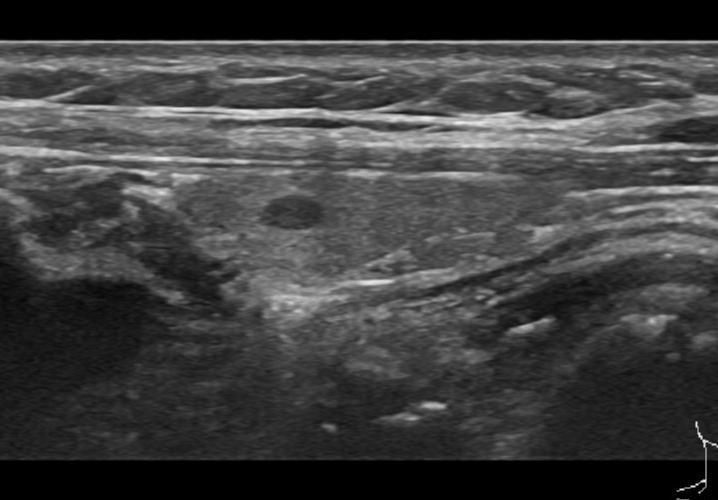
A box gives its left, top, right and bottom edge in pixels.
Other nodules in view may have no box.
Ultrasound of the thyroid gland, two-dimensional grey-scale view.
The nodule is at [251, 188, 326, 235]. Biopsy result: benign.